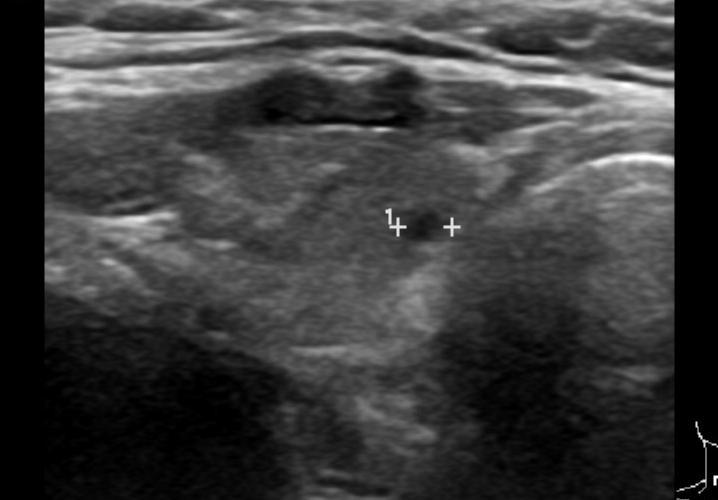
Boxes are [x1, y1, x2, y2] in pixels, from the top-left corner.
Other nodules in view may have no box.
Thyroid sonogram, B-mode.
{"nodules": [{"box": [399, 196, 442, 244]}], "biopsy": "benign"}